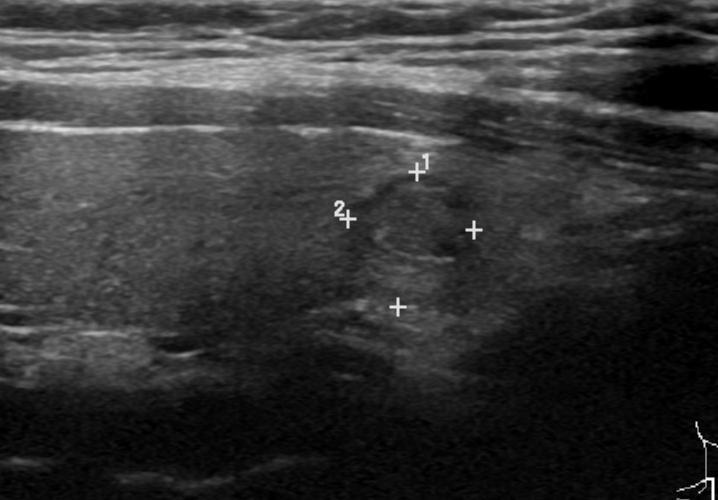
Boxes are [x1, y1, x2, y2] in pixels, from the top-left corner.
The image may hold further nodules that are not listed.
Still image from a thyroid ultrasound examination.
Ultrasound: Thyroid nodule at [353, 166, 470, 306]. It spans about a sixth of the image width.
Biopsy: Benign.